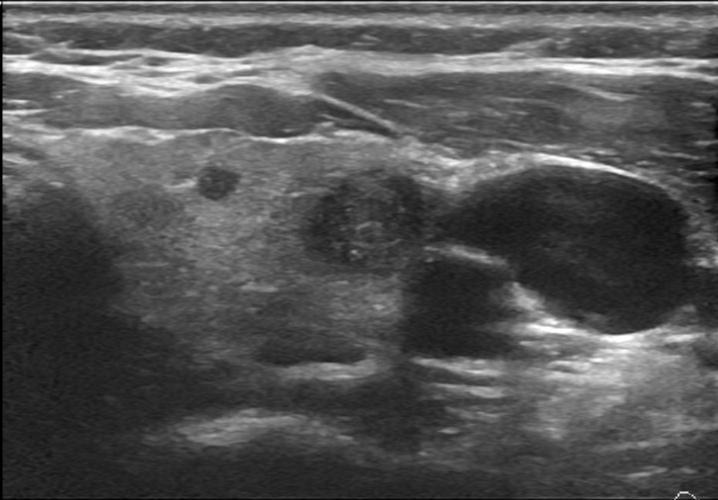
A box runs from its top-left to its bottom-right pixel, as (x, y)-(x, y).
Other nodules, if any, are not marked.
Ultrasound of the thyroid gland, two-dimensional grey-scale view.
A thyroid nodule is seen at (303, 159)-(420, 282). It was malignant on biopsy.